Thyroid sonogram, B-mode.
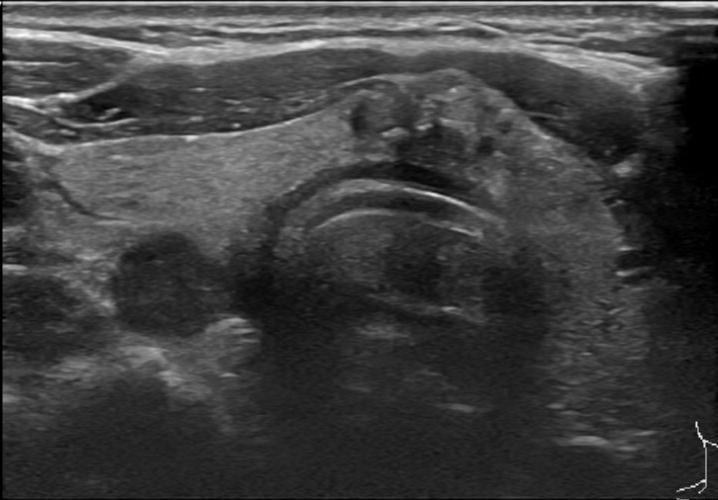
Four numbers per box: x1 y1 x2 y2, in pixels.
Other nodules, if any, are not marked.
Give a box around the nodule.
At (352 70 527 182).
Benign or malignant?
Malignant on biopsy.